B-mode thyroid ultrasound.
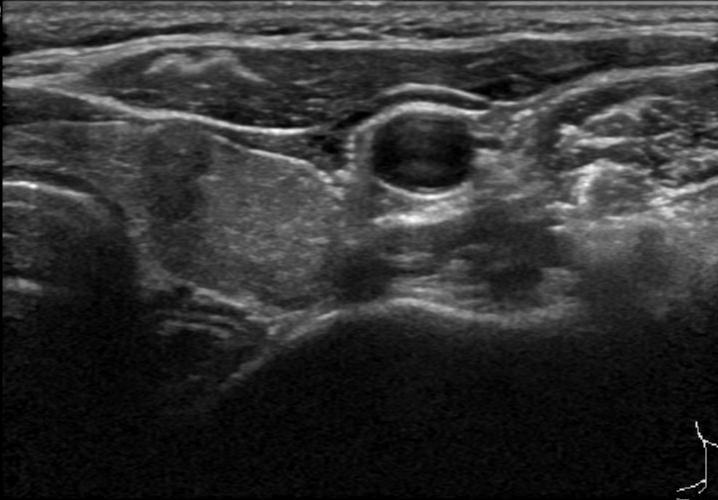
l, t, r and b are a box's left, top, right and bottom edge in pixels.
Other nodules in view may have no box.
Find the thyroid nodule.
(l=131, t=110, r=224, b=237)
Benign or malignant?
Malignant.